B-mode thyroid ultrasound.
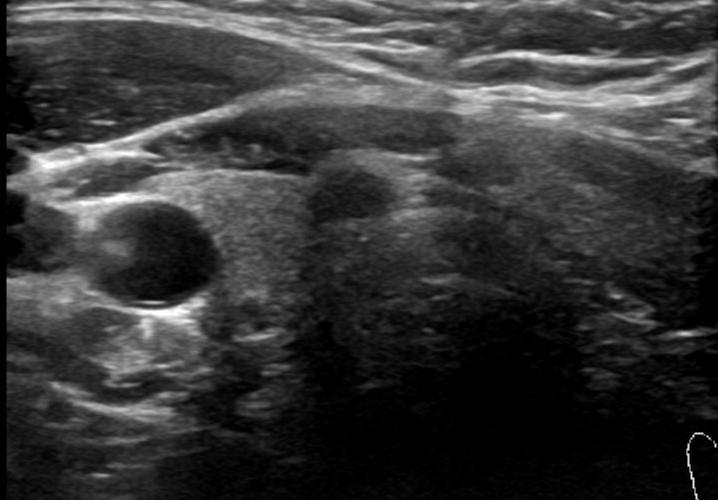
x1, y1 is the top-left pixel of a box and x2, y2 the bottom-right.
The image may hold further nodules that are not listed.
Findings: A thyroid nodule is seen at (x1=295 y1=152 x2=398 y2=234).
Pathology: Benign.